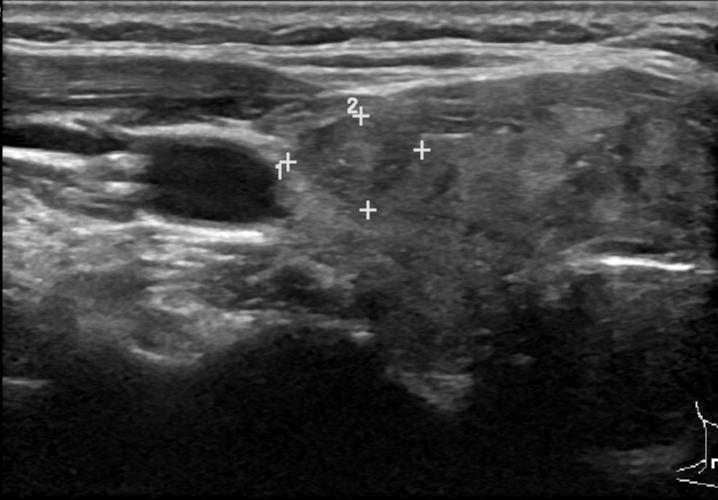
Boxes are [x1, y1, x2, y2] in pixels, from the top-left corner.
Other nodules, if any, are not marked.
Still image from a thyroid ultrasound examination.
{"nodules": [{"box": [291, 114, 412, 200]}], "biopsy": "benign"}